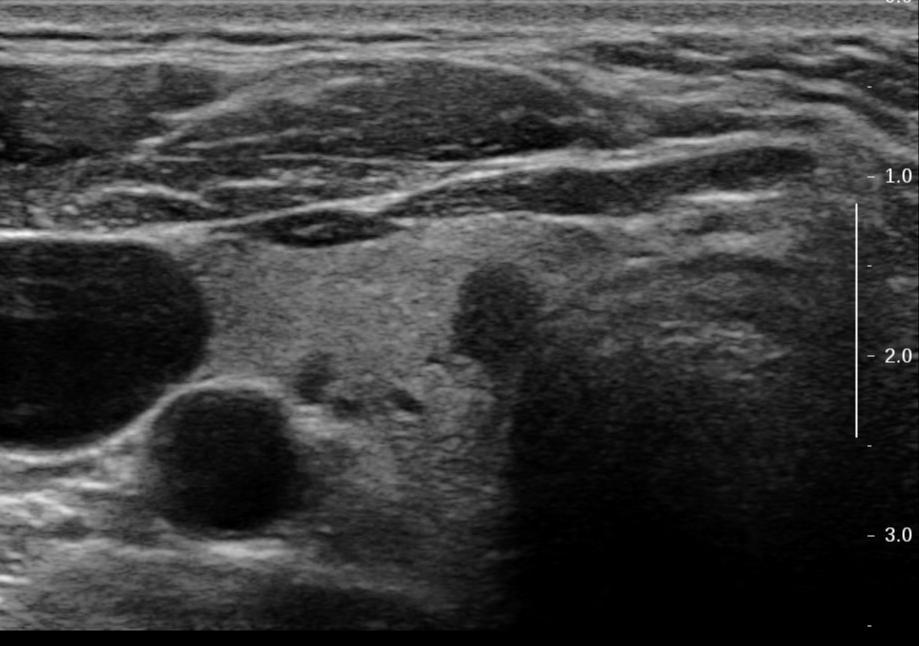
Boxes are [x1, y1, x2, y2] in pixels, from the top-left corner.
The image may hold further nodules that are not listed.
Ultrasound of the thyroid gland, two-dimensional grey-scale view.
There is a thyroid nodule at [430, 247, 560, 373]. It spans about an eighth of the image width. Biopsy showed it to be malignant.